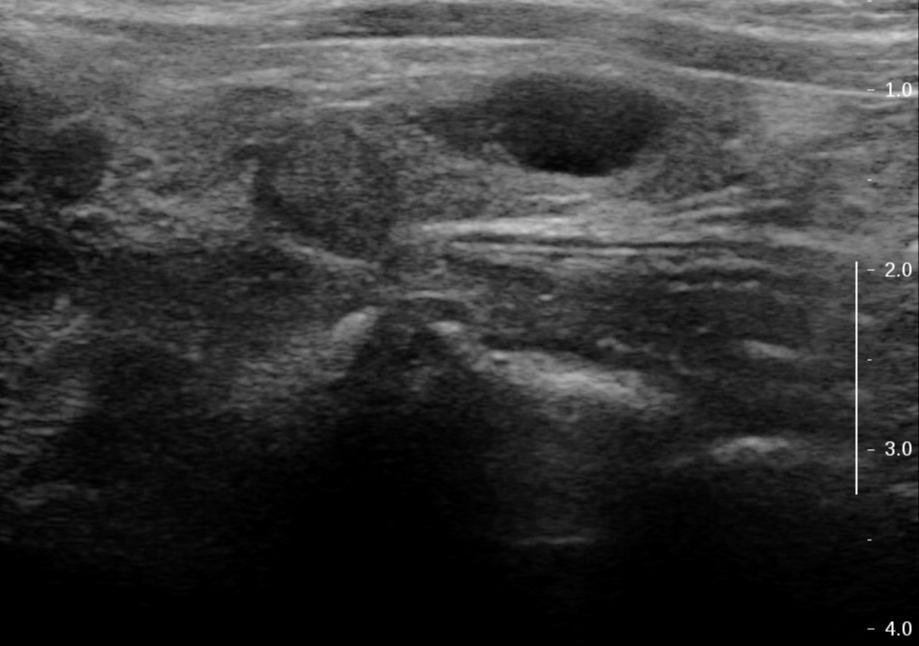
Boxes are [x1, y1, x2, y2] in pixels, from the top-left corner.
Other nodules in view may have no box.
Still image from a thyroid ultrasound examination.
{"nodules": [{"box": [236, 99, 414, 271]}], "biopsy": "malignant"}